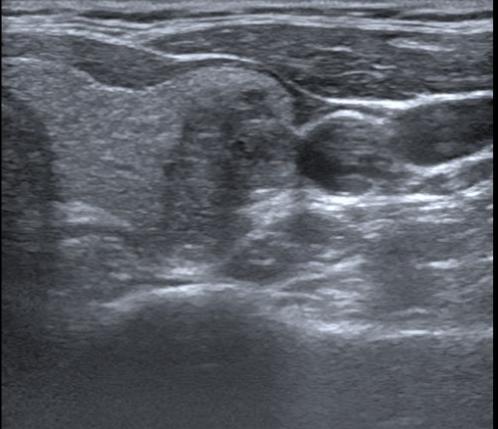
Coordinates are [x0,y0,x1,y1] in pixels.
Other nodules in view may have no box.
Neck ultrasound showing the thyroid, grey scale.
FINDINGS
A nodule lies at [148,77,295,253].
BIOPSY
Malignant nodule.